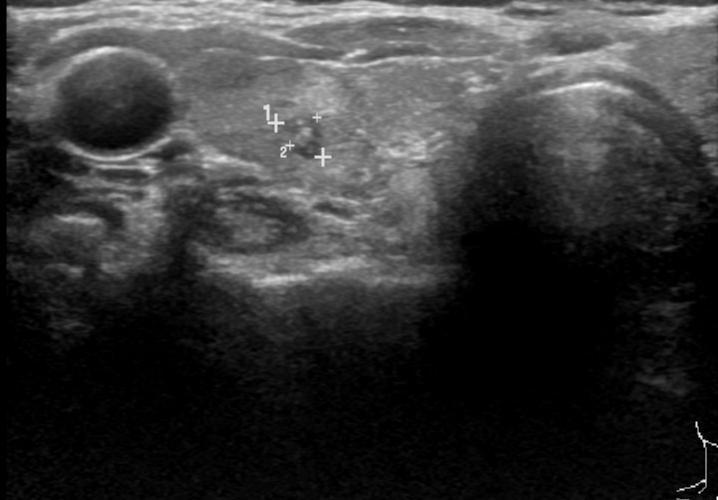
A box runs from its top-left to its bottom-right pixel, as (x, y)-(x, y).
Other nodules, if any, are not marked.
Thyroid sonogram, B-mode.
Thyroid nodule at (281, 113)-(326, 163). Biopsy confirmed a benign nodule.